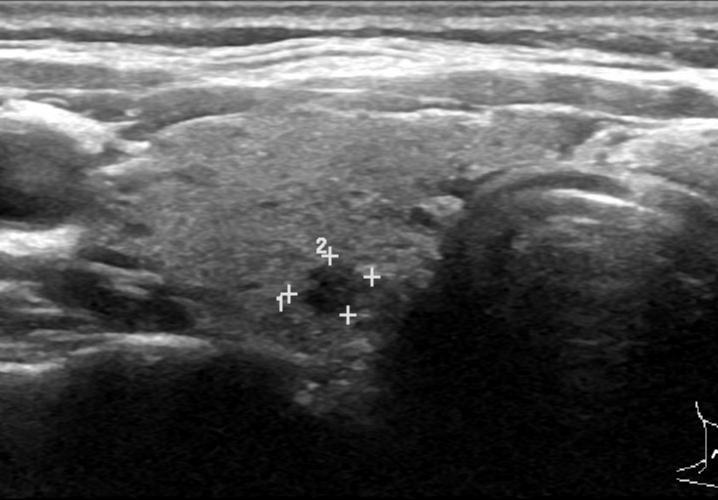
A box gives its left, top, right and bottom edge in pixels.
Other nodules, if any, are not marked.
Ultrasound of the thyroid gland, two-dimensional grey-scale view.
Nodule: [299, 260, 359, 313]
Biopsy result: malignant